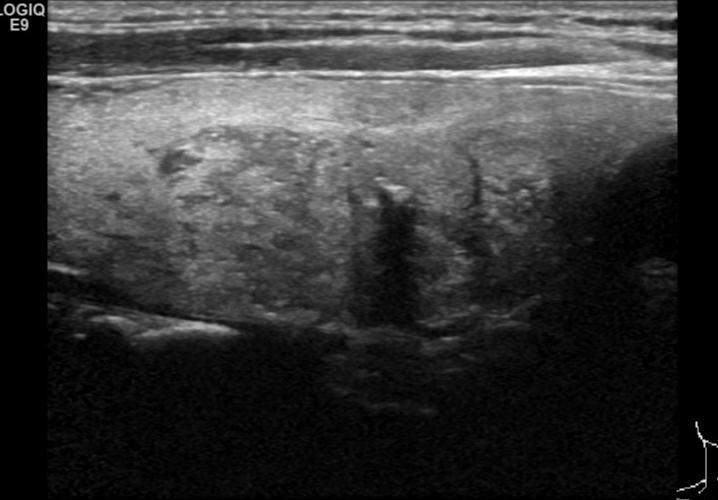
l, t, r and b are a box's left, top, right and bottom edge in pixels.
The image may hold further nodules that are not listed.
Still image from a thyroid ultrasound examination.
FINDINGS
A thyroid nodule occupies (l=99, t=110, r=553, b=319). Its width is about three fifths of the image's.
BIOPSY
Benign.